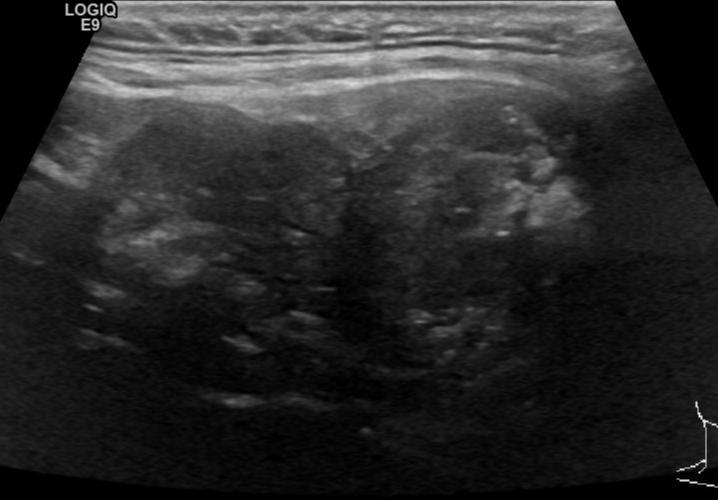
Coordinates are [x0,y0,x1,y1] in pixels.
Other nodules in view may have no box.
B-mode ultrasound of the thyroid.
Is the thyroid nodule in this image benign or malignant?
Malignant on biopsy.
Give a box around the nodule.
The nodule is at [92,86,599,397].